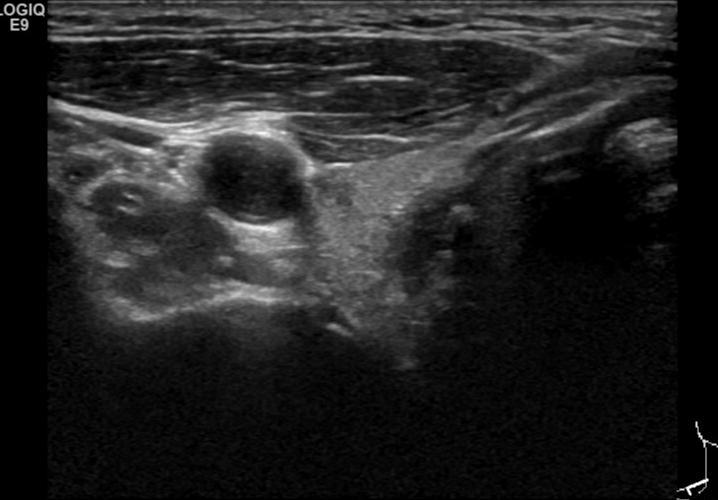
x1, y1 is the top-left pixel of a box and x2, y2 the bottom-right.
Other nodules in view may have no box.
B-mode ultrasound of the thyroid.
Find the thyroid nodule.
(x1=309 y1=161 x2=366 y2=219)
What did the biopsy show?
Malignant on biopsy.